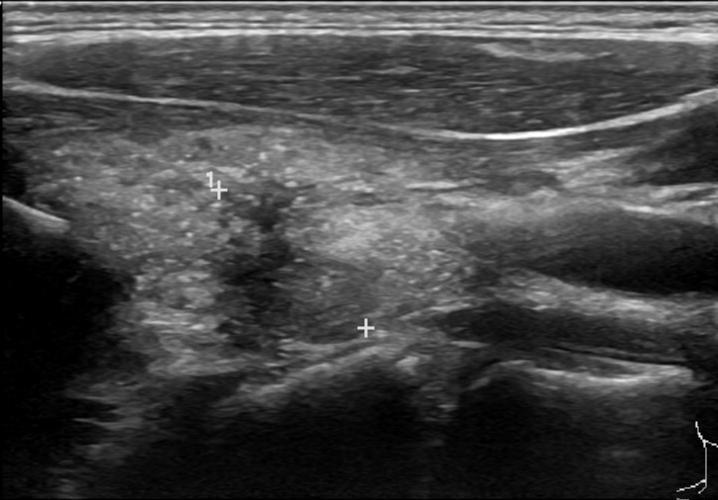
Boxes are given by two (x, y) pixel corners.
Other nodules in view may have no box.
Still image from a thyroid ultrasound examination.
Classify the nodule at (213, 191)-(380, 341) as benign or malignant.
It was malignant on biopsy.